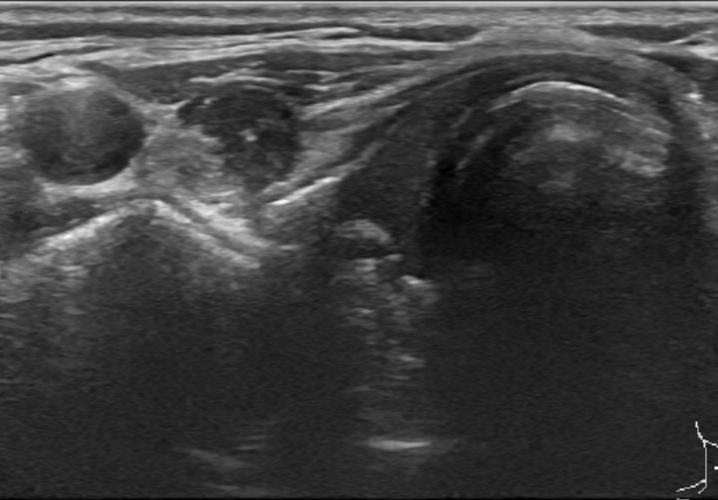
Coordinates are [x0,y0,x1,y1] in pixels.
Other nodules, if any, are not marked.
Grey-scale thyroid ultrasound image.
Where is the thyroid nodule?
The nodule is at [177,75,308,190].
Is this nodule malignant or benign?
Biopsy showed a malignant nodule.